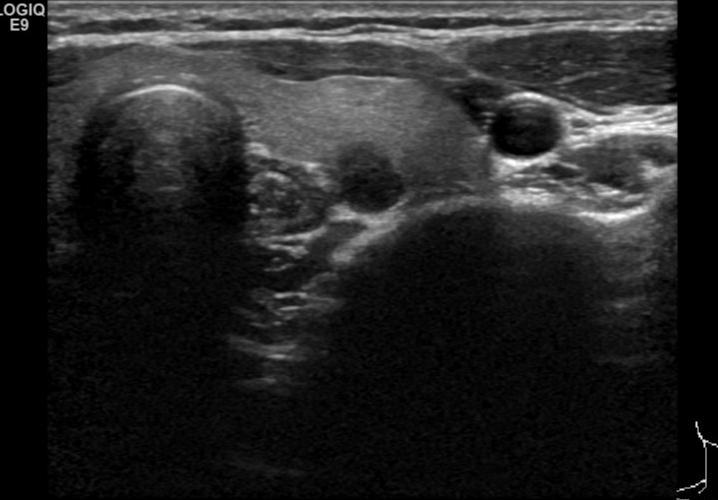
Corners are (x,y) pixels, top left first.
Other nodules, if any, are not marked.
Still image from a thyroid ultrasound examination.
A malignant thyroid nodule, confirmed by biopsy, at (322,130) to (416,224).